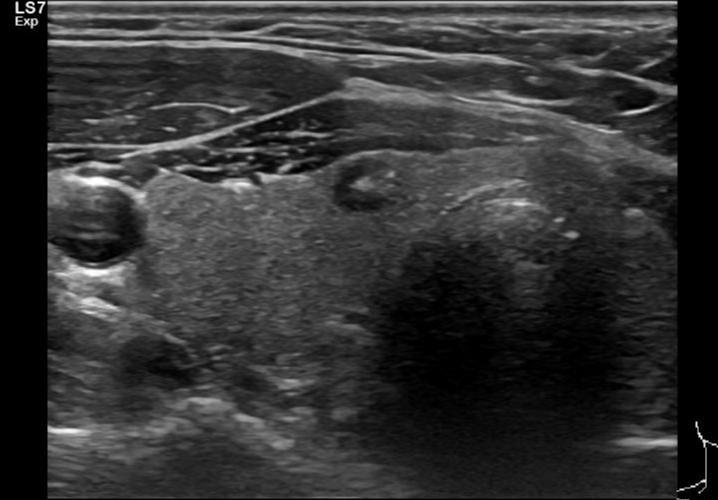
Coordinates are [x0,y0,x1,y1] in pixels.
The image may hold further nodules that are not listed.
Ultrasound of the thyroid gland, two-dimensional grey-scale view.
Nodule: [326,154,404,215]
Biopsy result: malignant